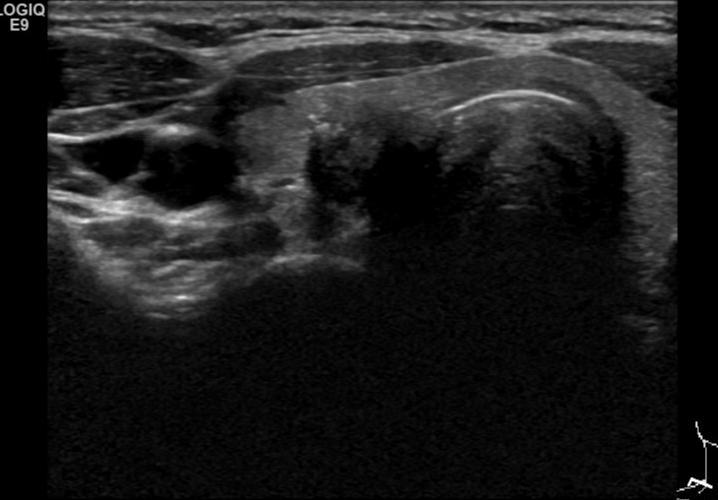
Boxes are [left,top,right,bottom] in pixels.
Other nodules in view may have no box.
Neck ultrasound showing the thyroid, grey scale.
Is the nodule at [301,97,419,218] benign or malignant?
Malignant on biopsy.